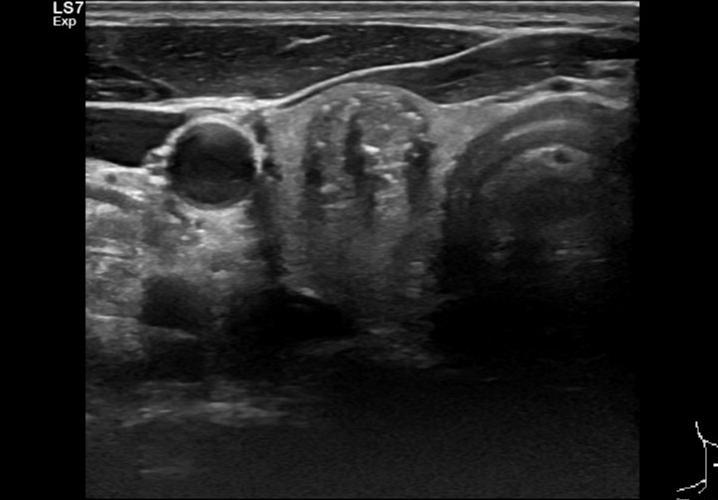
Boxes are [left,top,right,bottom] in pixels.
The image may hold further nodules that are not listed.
Ultrasound of the thyroid gland, two-dimensional grey-scale view.
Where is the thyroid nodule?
[288,80,438,213]
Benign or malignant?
Biopsy showed a malignant nodule.